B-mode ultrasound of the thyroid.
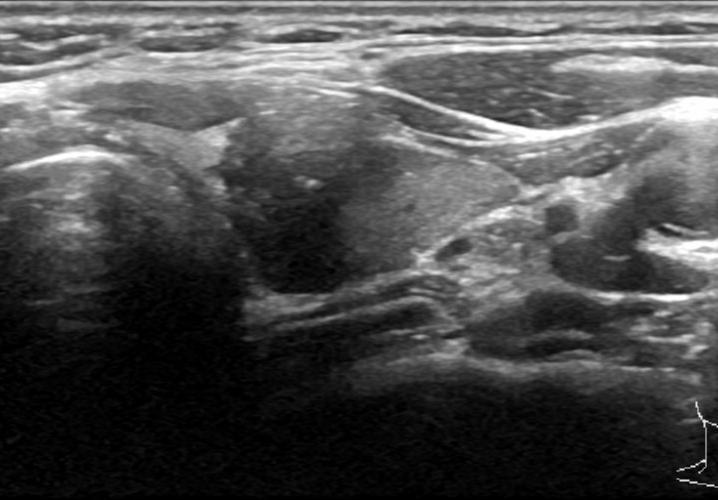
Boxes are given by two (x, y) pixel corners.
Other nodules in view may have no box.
A thyroid nodule is seen at (212, 97)-(402, 309). Biopsy result: malignant.